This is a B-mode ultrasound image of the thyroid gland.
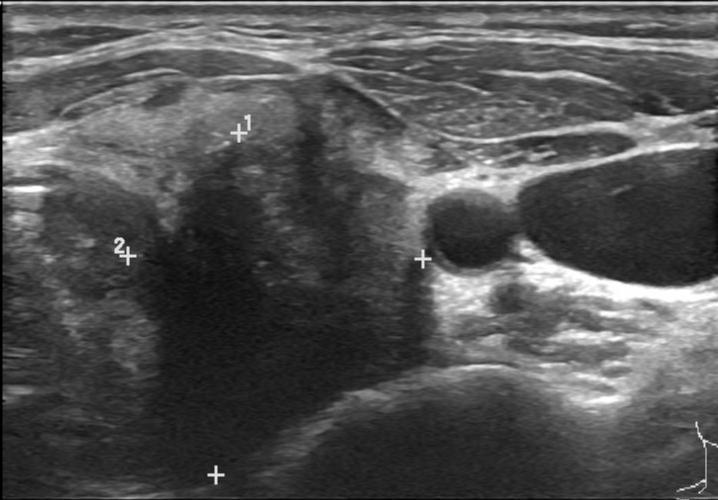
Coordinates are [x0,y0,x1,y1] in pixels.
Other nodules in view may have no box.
Finding: Thyroid nodule at [139,138,418,455].
Outcome: Malignant.